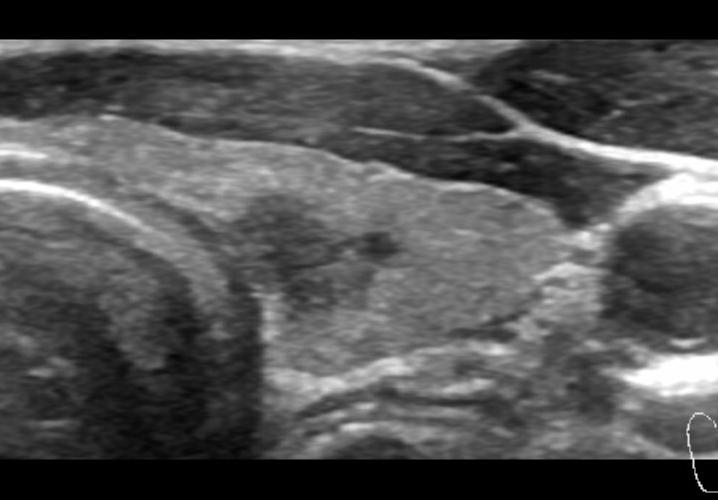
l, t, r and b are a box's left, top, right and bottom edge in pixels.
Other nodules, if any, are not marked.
Grey-scale thyroid ultrasound image.
Location: (l=227, t=179, r=398, b=328)
Pathology: malignant